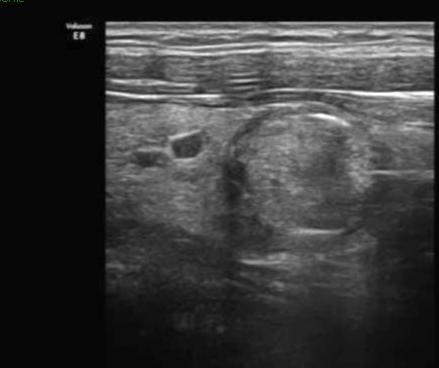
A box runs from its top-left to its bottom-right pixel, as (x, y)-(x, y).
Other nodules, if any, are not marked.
B-mode thyroid ultrasound.
A thyroid nodule occupies (226, 98)-(379, 244). Biopsy showed it to be benign.